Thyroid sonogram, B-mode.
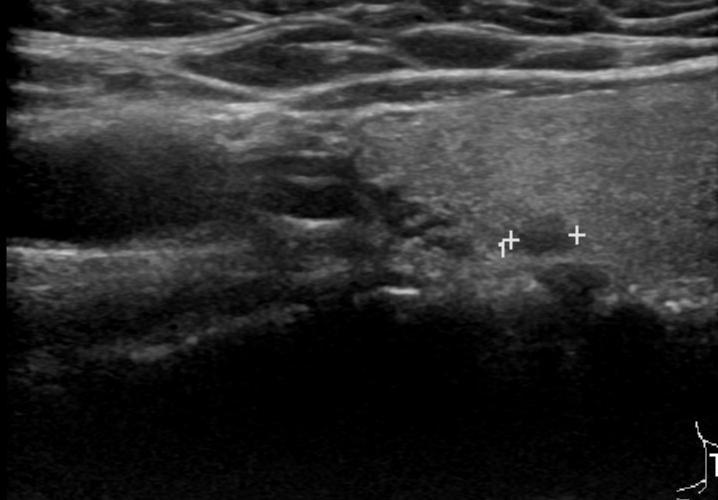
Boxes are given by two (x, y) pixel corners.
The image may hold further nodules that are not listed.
The nodule is at (517, 203)-(573, 264). It spans less than a tenth of the image width. Biopsy result: benign.